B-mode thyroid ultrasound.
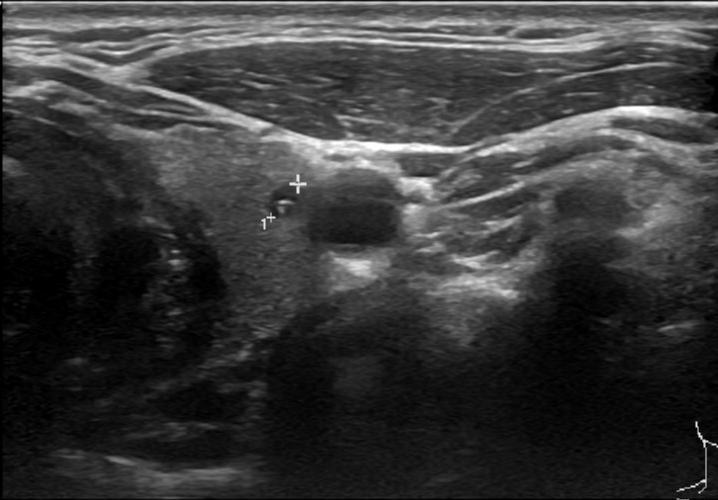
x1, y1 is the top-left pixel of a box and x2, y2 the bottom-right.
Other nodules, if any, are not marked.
A nodule lies at (x1=263 y1=182 x2=300 y2=219). Benign on biopsy.